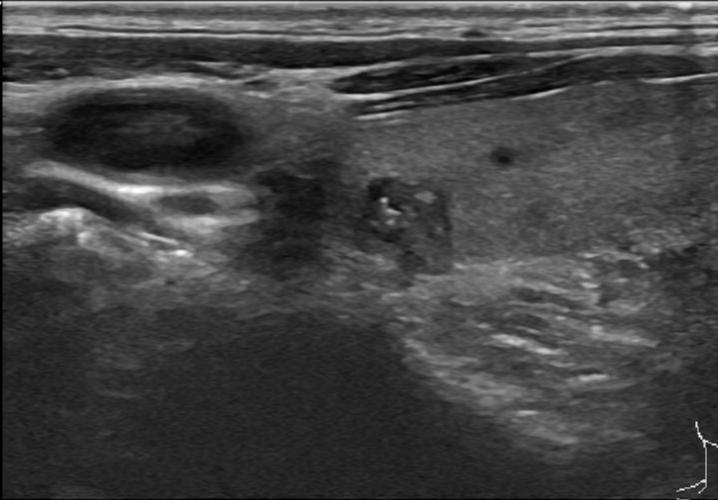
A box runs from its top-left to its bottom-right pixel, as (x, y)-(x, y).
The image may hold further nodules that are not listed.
Ultrasound of the thyroid gland, two-dimensional grey-scale view.
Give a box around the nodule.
The nodule is at (355, 163)-(456, 281).
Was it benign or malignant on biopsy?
Malignant on biopsy.